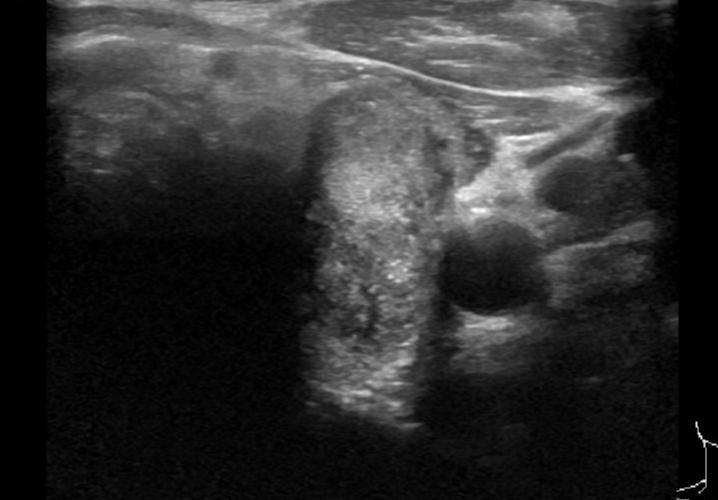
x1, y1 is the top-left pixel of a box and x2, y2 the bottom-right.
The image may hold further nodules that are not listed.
Ultrasound of the thyroid gland, two-dimensional grey-scale view.
nodule box: (x1=298 y1=60 x2=492 y2=344)
biopsy: malignant